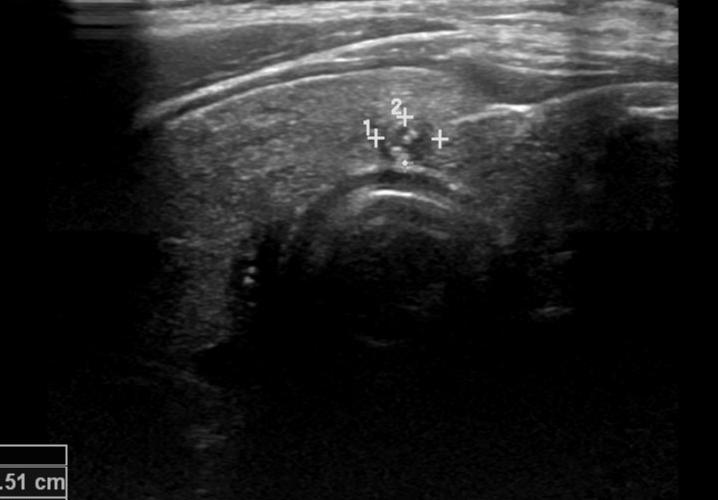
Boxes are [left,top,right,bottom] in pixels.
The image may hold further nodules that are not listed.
Ultrasound of the thyroid gland, two-dimensional grey-scale view.
Findings: The nodule is at [378,118,438,167]. Its width is under a tenth of the image's.
Pathology: Malignant.